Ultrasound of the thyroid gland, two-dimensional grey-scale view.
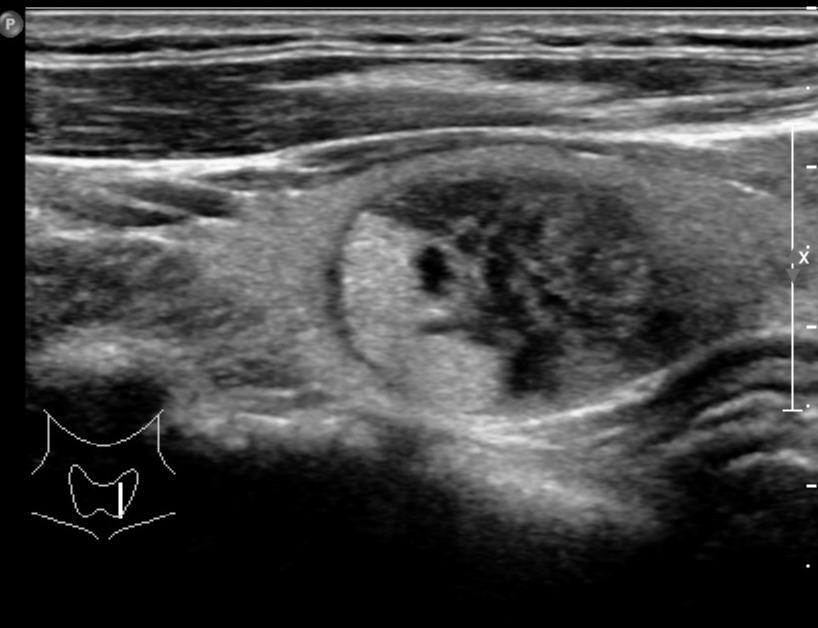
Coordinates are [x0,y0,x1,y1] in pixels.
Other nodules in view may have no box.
Malignant nodule (biopsy-confirmed): [319,156,685,420].